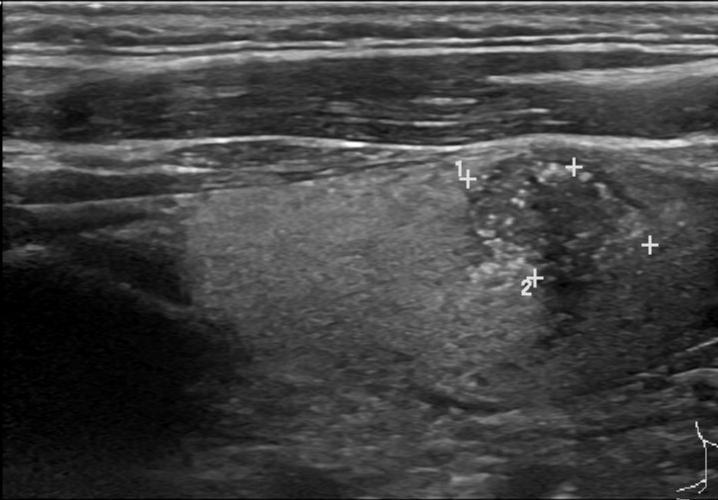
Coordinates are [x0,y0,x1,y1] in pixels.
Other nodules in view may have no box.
B-mode ultrasound of the thyroid.
{"nodules": [{"box": [465,150,645,270]}], "biopsy": "malignant"}